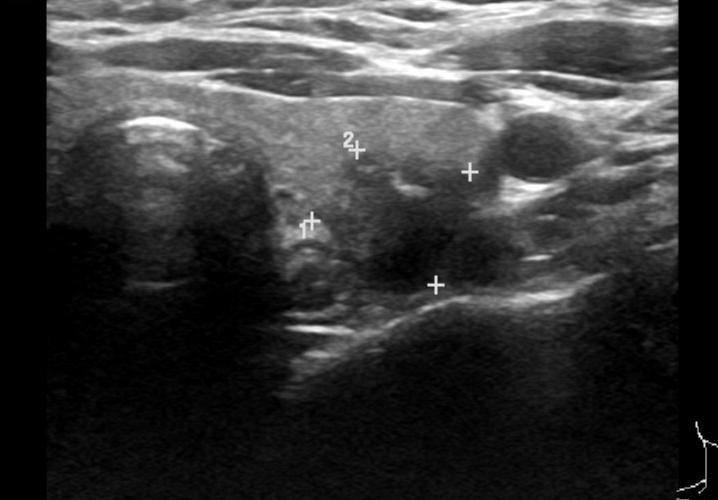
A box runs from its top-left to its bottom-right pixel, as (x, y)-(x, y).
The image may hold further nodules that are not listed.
B-mode ultrasound of the thyroid.
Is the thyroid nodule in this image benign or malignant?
It was malignant on biopsy.
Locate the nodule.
The nodule is at (311, 151)-(470, 298).